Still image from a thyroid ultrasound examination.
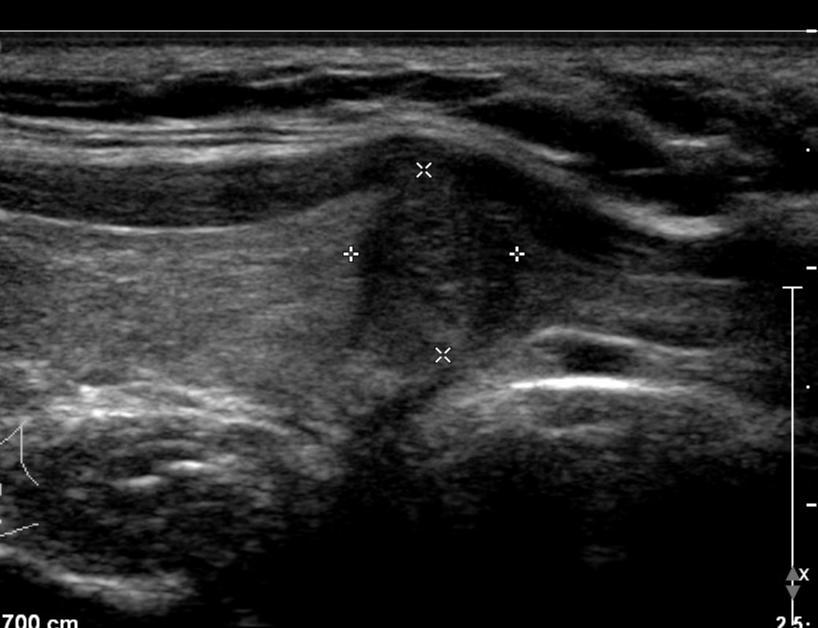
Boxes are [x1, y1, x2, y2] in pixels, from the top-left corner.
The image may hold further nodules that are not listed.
Biopsy result: malignant
Nodule: [358, 174, 510, 352]